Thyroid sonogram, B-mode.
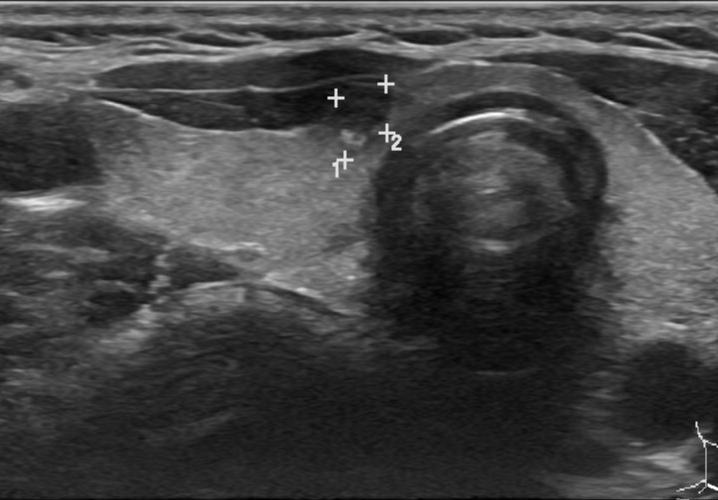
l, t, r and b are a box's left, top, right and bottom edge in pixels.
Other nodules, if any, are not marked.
Ultrasound: Thyroid nodule at (l=337, t=85, r=386, b=155). Its width is under a tenth of the image's.
Biopsy: Malignant nodule.